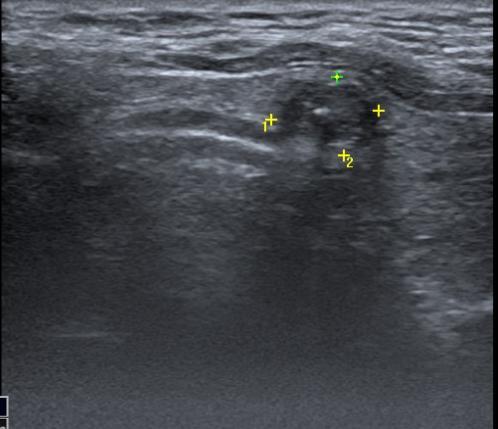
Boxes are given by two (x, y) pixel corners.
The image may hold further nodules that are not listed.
Ultrasound of the thyroid gland, two-dimensional grey-scale view.
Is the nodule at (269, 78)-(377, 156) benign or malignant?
Biopsy showed a malignant nodule.